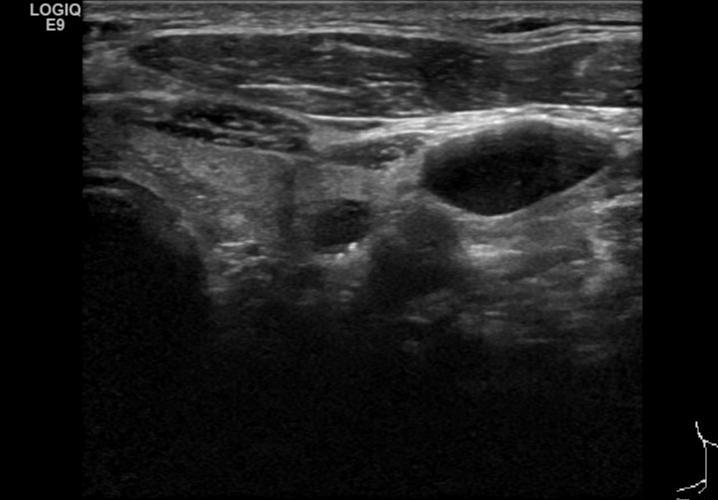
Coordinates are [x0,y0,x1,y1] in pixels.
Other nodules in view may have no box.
Ultrasound of the thyroid gland, two-dimensional grey-scale view.
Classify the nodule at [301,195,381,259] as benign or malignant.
It was benign on biopsy.